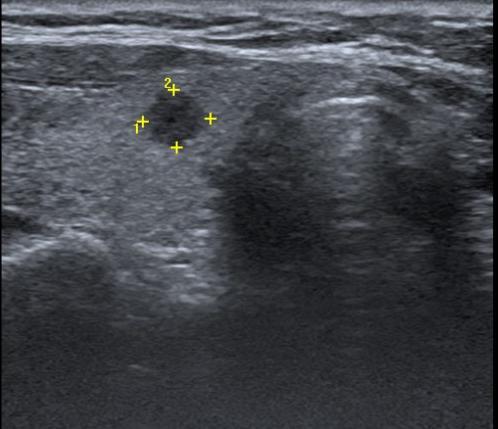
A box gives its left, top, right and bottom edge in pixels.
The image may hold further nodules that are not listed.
This is a B-mode ultrasound image of the thyroid gland.
{"nodules": [{"box": [143, 90, 206, 146]}], "biopsy": "malignant"}